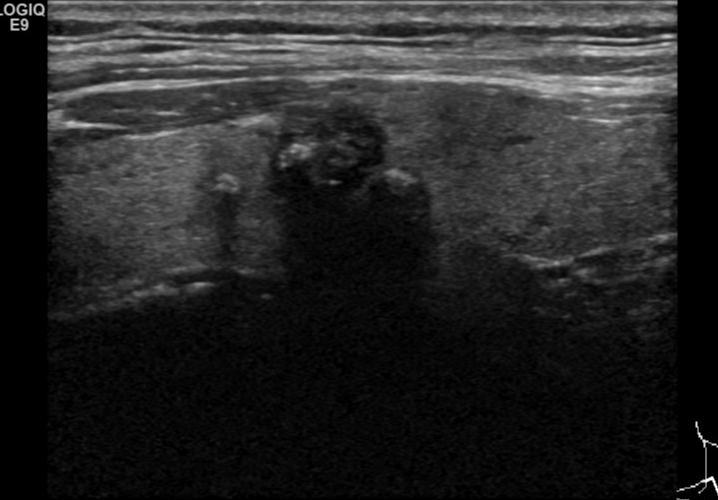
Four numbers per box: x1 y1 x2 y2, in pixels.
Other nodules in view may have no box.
Neck ultrasound showing the thyroid, grey scale.
Ultrasound: The nodule is at (261 98 430 248).
Biopsy: Malignant nodule.